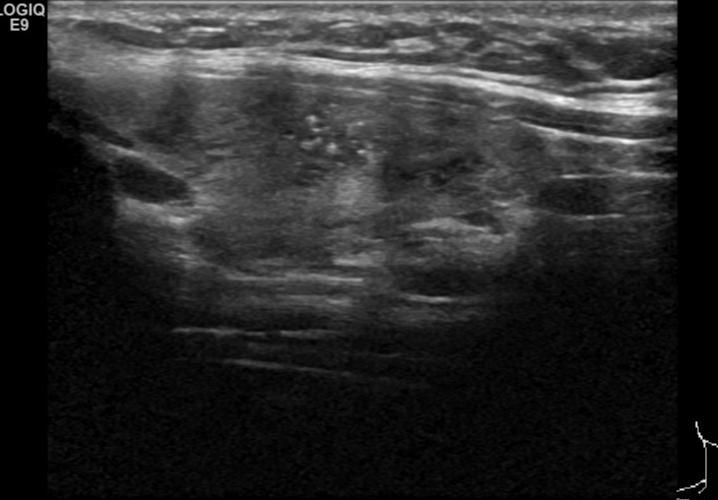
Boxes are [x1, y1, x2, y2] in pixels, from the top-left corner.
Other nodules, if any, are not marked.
This is a B-mode ultrasound image of the thyroid gland.
{"nodules": [{"box": [284, 89, 400, 180]}], "biopsy": "malignant"}